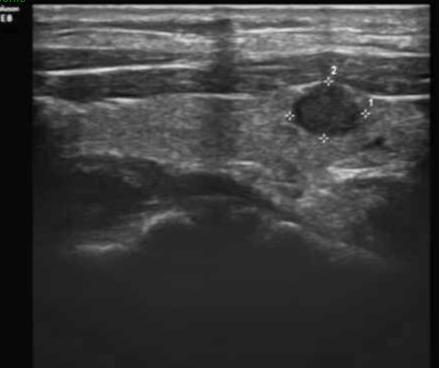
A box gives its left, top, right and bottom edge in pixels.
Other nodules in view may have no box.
Ultrasound of the thyroid gland, two-dimensional grey-scale view.
{"nodules": [{"box": [289, 81, 371, 135]}], "biopsy": "malignant"}